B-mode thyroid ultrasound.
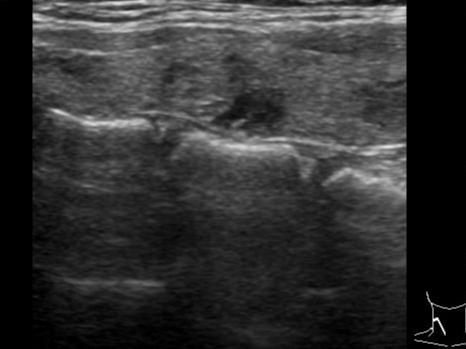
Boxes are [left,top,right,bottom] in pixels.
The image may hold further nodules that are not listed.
A nodule lies at [160,45,290,138]. Biopsy result: malignant.